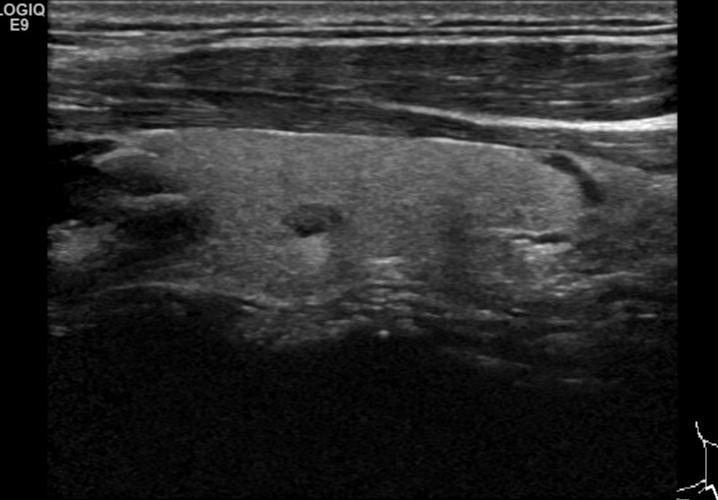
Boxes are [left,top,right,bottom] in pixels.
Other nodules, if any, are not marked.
Ultrasound of the thyroid gland, two-dimensional grey-scale view.
nodule box: [278,196,350,240]
biopsy: benign